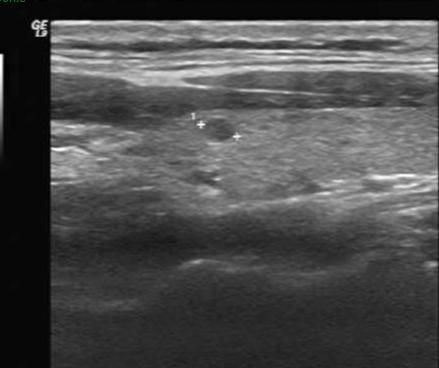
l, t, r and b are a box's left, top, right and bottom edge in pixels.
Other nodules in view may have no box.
This is a B-mode ultrasound image of the thyroid gland.
A thyroid nodule occupies (l=202, t=112, r=238, b=150). The biopsy-confirmed diagnosis is benign.